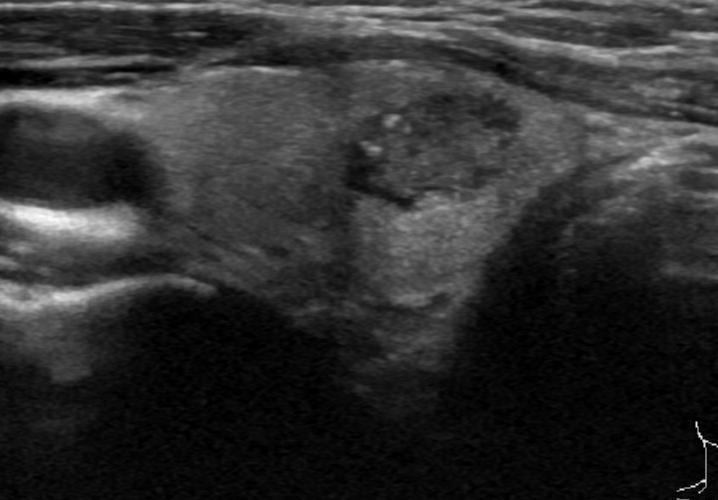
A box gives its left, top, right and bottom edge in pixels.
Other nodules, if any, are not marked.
Neck ultrasound showing the thyroid, grey scale.
A thyroid nodule occupies [340, 83, 527, 212]. It was malignant on biopsy.